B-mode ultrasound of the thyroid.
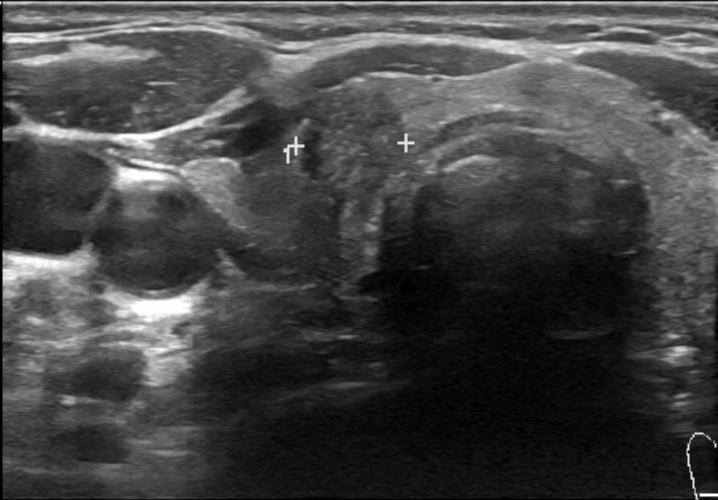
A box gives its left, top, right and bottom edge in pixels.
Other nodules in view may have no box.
{"nodules": [{"box": [301, 83, 405, 196]}], "biopsy": "malignant"}